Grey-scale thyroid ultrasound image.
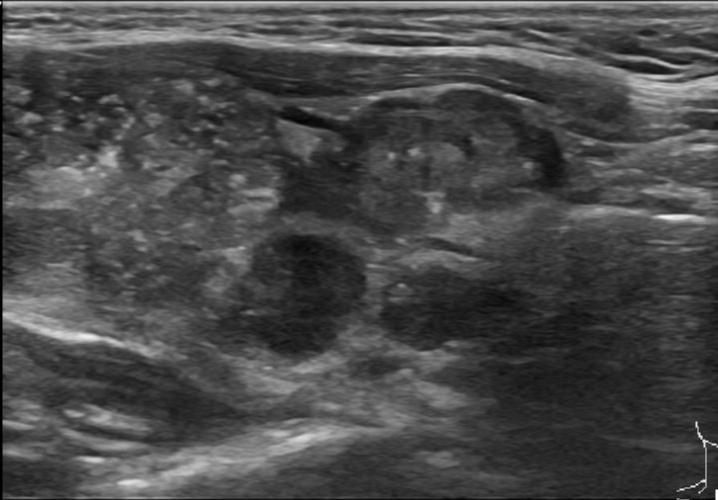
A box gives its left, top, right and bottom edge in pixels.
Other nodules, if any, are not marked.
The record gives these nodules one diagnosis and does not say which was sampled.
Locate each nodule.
[67, 59, 288, 320]; [297, 89, 574, 239] (left to right).
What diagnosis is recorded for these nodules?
The diagnosis recorded for this image is malignant.